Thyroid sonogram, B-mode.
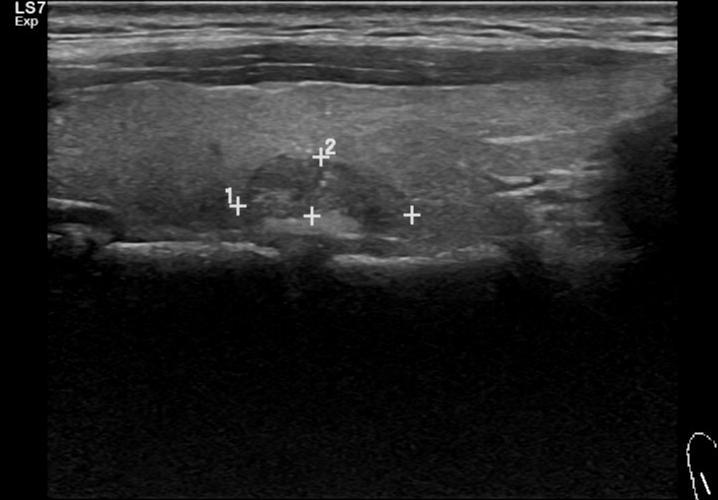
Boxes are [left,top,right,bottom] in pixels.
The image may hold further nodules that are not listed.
Biopsy-proven malignant nodule at [235,148,410,228].